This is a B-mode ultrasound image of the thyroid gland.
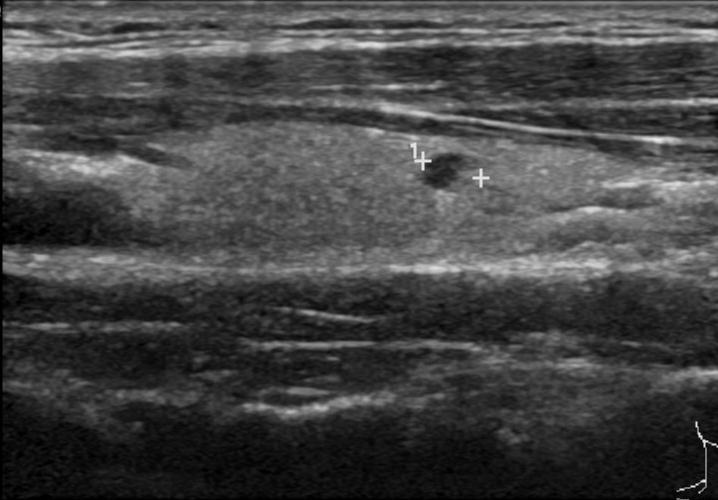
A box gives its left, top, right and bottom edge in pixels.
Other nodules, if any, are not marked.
Location: [428, 145, 472, 196]
Pathology: benign